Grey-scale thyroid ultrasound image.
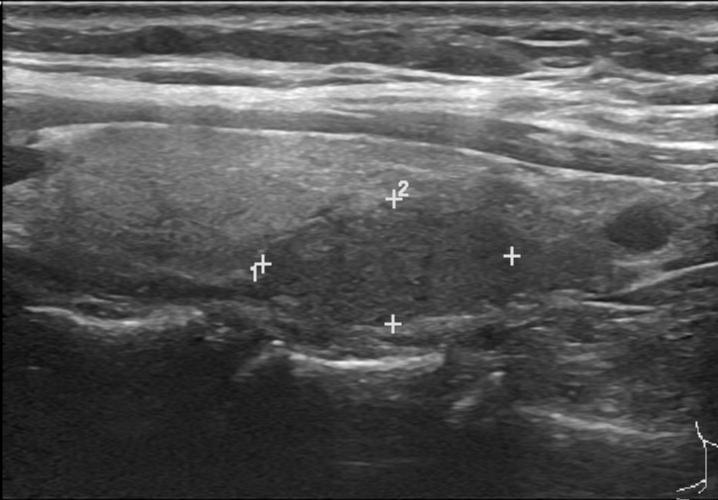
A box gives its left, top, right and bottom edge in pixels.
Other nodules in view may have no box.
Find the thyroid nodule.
At [261, 195, 508, 324].
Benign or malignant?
It was benign on biopsy.